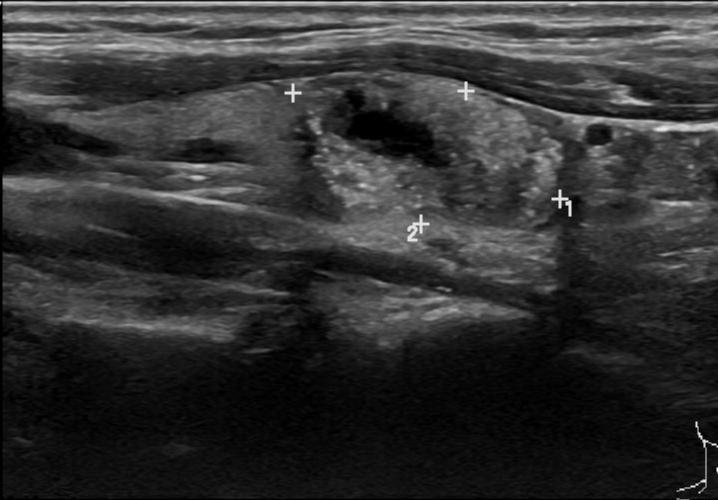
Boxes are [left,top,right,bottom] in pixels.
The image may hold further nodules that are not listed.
Grey-scale thyroid ultrasound image.
{"nodules": [{"box": [287,71,559,219]}], "biopsy": "malignant"}